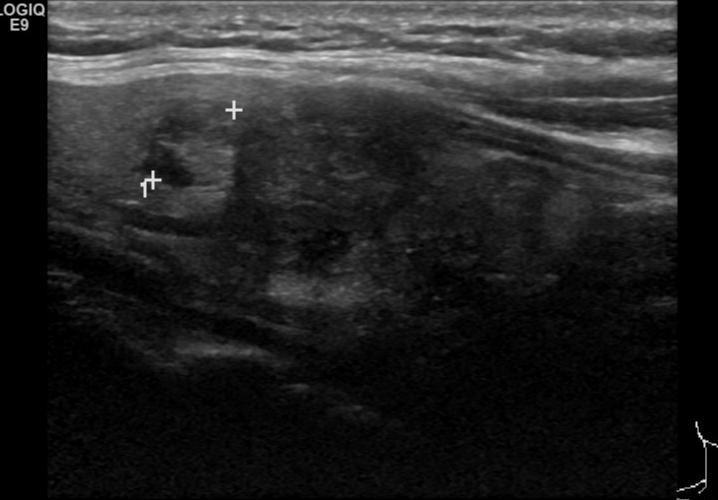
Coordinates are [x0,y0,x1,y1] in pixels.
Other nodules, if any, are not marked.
B-mode thyroid ultrasound.
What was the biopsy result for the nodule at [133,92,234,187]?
Malignant on biopsy.